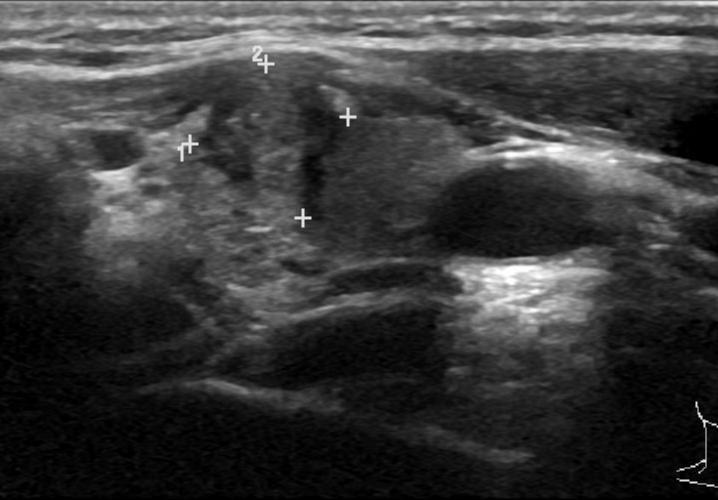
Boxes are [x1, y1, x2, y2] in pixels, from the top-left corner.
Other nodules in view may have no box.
Neck ultrasound showing the thyroid, grey scale.
A malignant thyroid nodule, confirmed by biopsy, at [201, 69, 341, 211].